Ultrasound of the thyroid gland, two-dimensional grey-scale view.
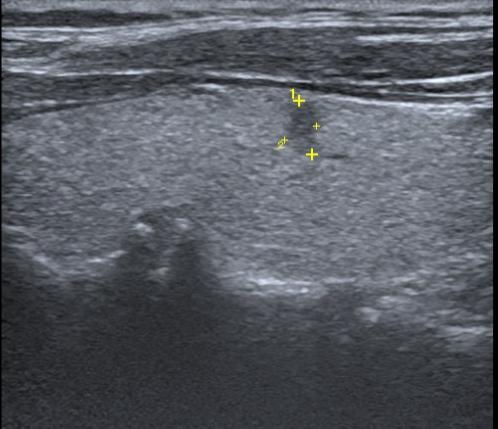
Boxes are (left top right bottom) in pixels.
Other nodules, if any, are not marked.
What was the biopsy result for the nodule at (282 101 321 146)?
It was malignant on biopsy.